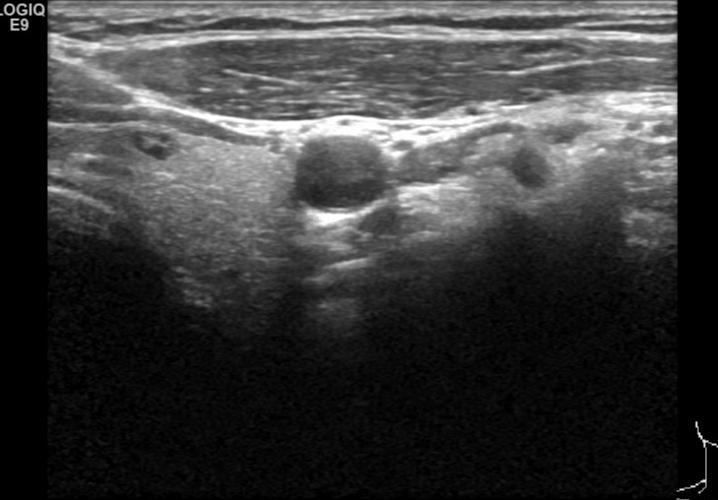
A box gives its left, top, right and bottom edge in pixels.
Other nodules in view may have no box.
Thyroid sonogram, B-mode.
A benign thyroid nodule, confirmed by biopsy, at [126, 124, 183, 162].